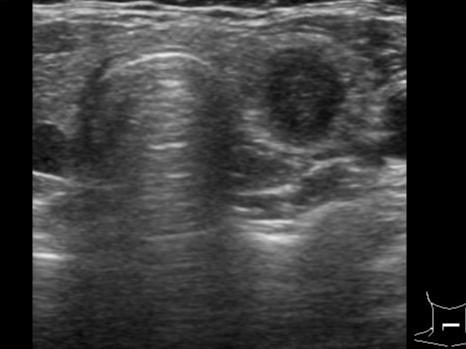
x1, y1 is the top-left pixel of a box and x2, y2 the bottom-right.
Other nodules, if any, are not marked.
B-mode ultrasound of the thyroid.
Biopsy-proven malignant nodule at (x1=252 y1=40 x2=356 y2=149).